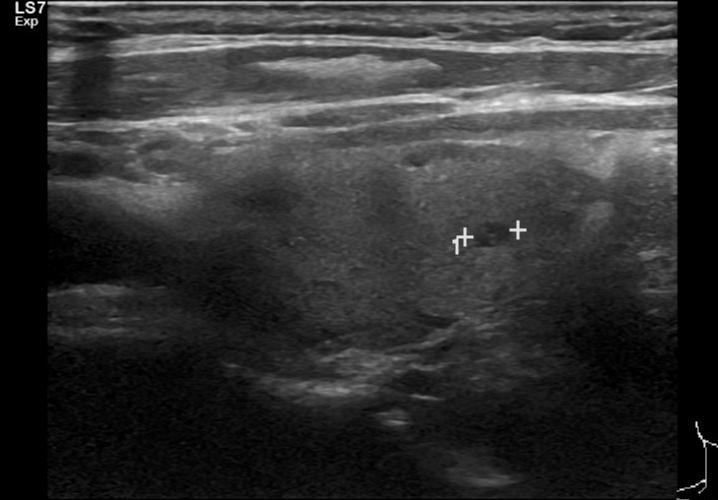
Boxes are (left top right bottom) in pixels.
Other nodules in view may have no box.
B-mode ultrasound of the thyroid.
Nodule: (474 219 504 248)
Biopsy result: benign